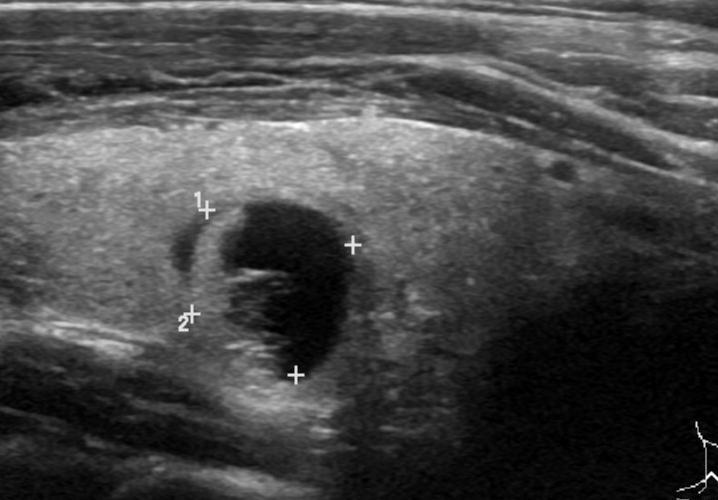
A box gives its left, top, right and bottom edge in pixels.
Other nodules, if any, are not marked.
Ultrasound of the thyroid gland, two-dimensional grey-scale view.
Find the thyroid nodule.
[168, 189, 357, 391]
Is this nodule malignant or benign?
It was benign on biopsy.